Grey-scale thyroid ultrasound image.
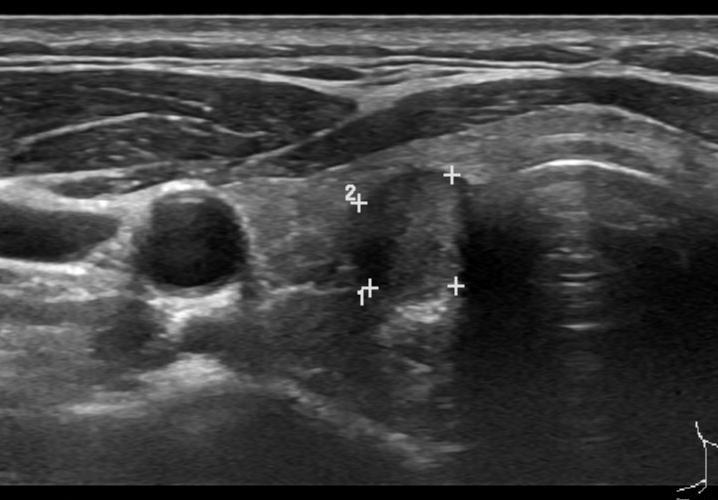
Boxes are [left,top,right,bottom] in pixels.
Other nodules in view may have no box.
Biopsy-proven malignant nodule at [338,163,474,314]. Its width is about a fifth of the image's.